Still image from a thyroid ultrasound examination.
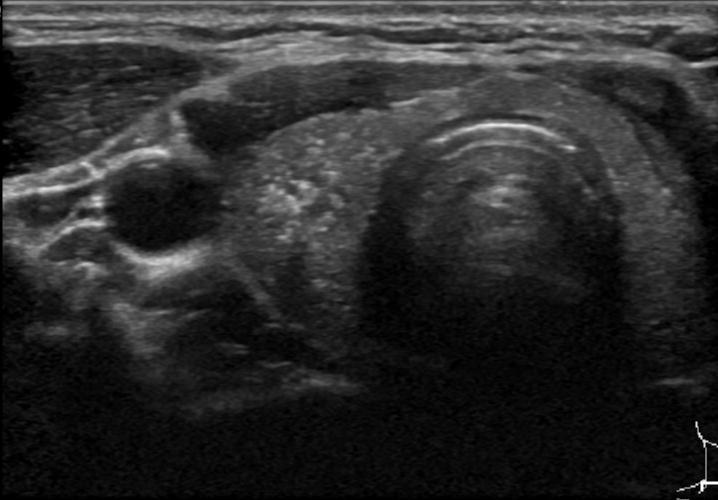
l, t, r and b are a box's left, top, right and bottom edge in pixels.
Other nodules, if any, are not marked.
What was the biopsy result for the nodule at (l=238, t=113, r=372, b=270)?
It was malignant on biopsy.